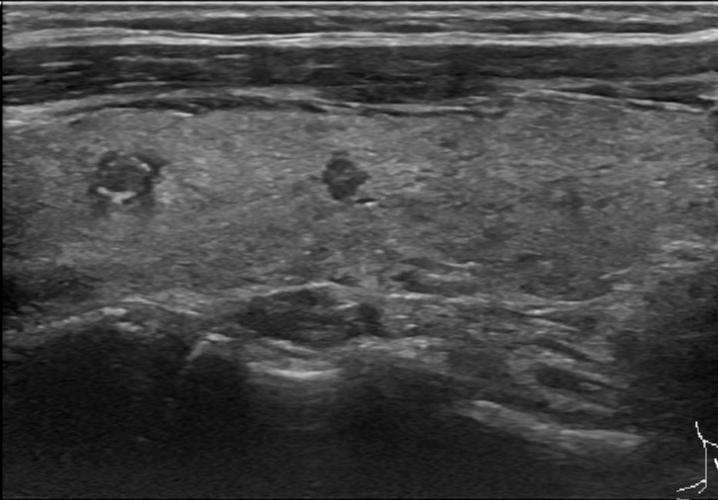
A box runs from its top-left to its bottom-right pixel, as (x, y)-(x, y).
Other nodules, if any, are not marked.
Still image from a thyroid ultrasound examination.
The nodule is at (315, 145)-(384, 206). Biopsy result: malignant.